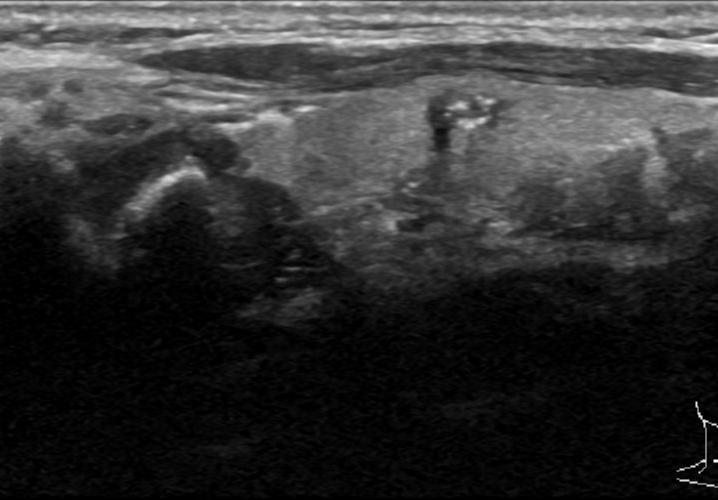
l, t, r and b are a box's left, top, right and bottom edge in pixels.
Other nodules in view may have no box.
Grey-scale thyroid ultrasound image.
Ultrasound: There is a thyroid nodule at (l=418, t=80, r=525, b=159).
Biopsy: Malignant nodule.